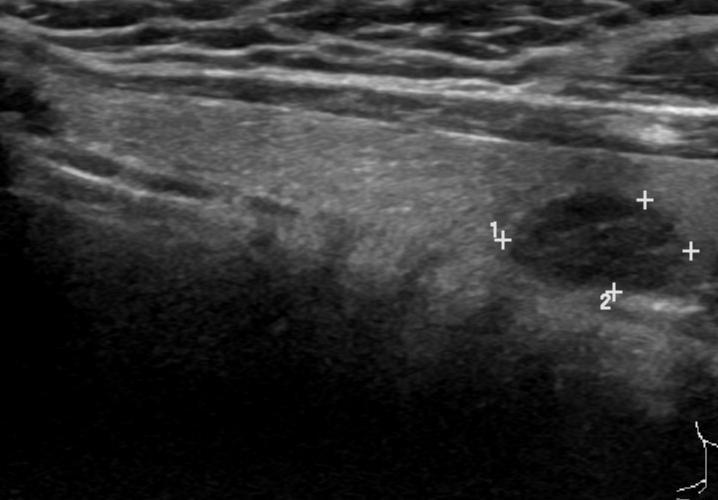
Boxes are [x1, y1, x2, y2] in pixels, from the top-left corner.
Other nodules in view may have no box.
This is a B-mode ultrasound image of the thyroid gland.
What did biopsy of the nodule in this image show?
Biopsy showed a benign nodule.
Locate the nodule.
The nodule is at [515, 186, 685, 290].